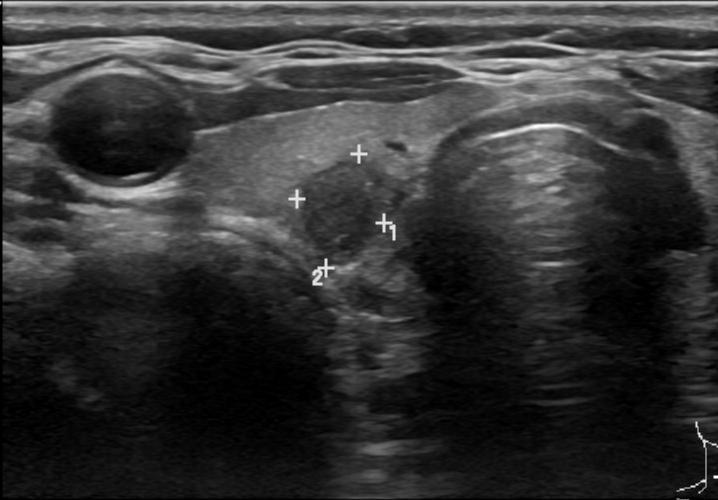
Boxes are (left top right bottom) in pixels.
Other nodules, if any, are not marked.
This is a B-mode ultrasound image of the thyroid gland.
Malignant nodule (biopsy-confirmed): (299 154 381 266).